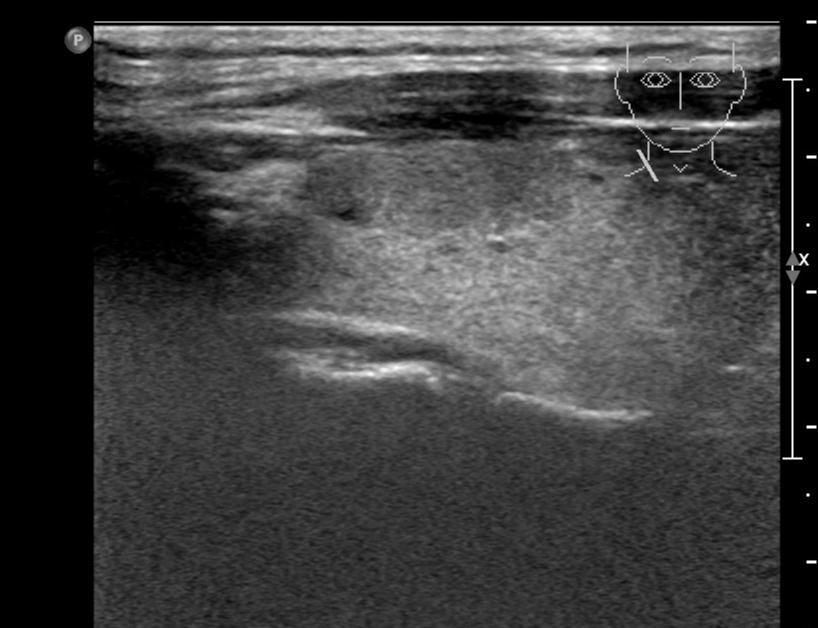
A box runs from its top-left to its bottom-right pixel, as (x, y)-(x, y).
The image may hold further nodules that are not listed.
Thyroid sonogram, B-mode.
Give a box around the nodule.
The nodule is at (297, 125)-(570, 245).
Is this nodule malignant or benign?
Biopsy showed a benign nodule.